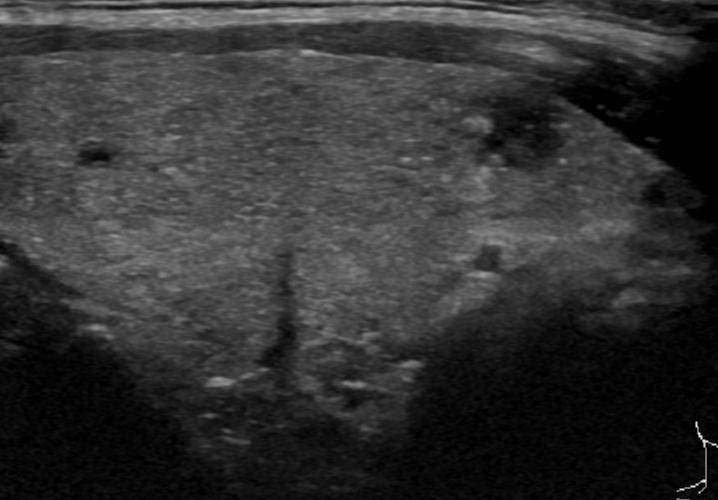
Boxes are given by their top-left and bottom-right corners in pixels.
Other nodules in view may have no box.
Ultrasound of the thyroid gland, two-dimensional grey-scale view.
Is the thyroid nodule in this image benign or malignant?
Malignant on biopsy.
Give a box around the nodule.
At (448,70) to (585,183).